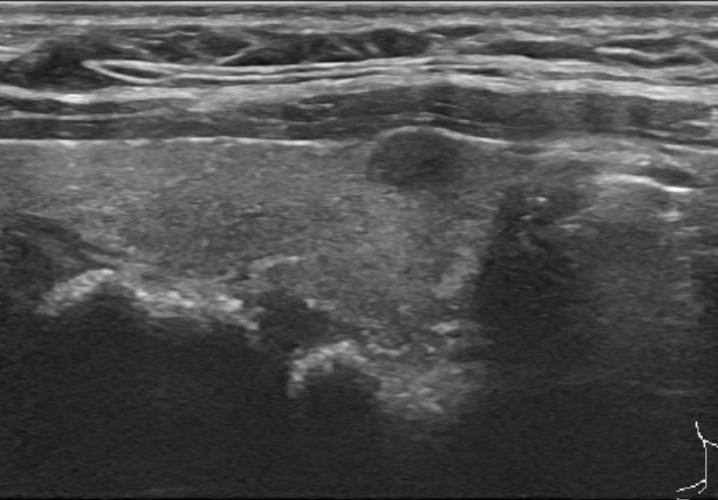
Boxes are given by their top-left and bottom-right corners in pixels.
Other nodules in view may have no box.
B-mode ultrasound of the thyroid.
There is a thyroid nodule at (360,119) to (454,195). Biopsy showed it to be benign.